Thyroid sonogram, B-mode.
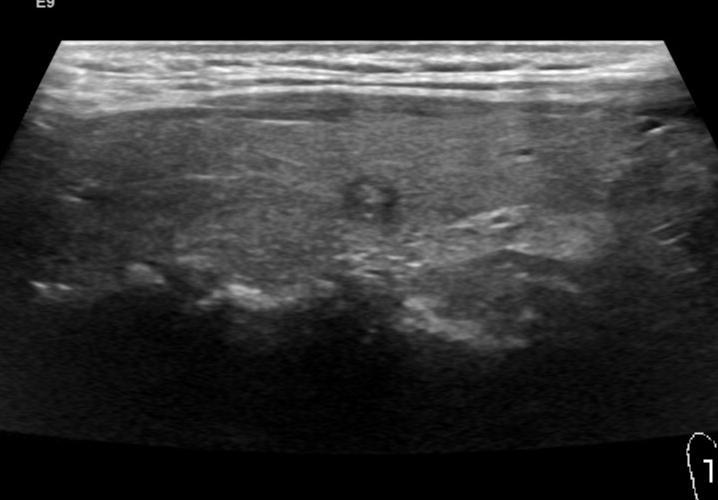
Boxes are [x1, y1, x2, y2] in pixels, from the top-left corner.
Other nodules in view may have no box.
{"nodules": [{"box": [337, 166, 395, 219]}], "biopsy": "benign"}